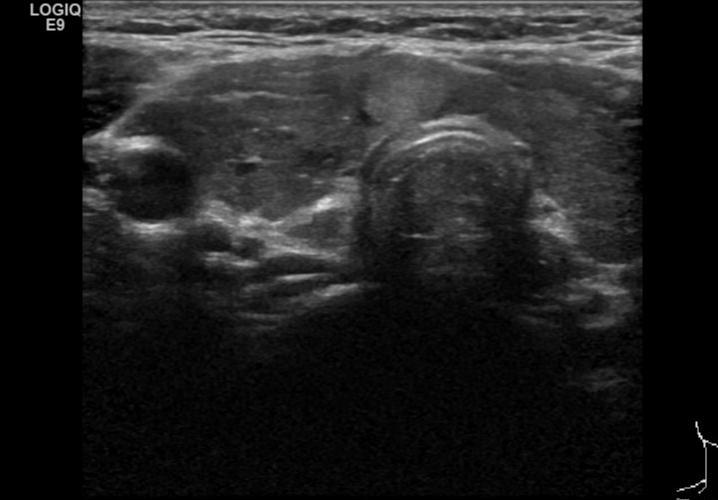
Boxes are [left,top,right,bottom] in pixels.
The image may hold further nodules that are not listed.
Thyroid sonogram, B-mode.
There is a thyroid nodule at [185,61,381,219]. Malignant on biopsy.